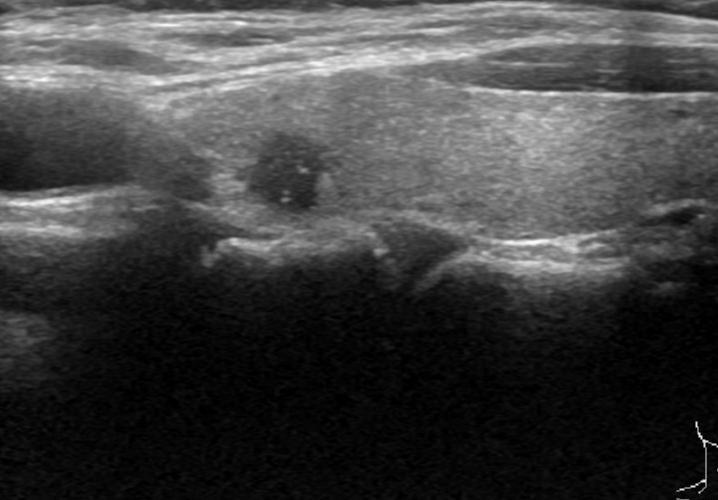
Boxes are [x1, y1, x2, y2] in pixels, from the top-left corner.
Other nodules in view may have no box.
Still image from a thyroid ultrasound examination.
Thyroid nodule at [244, 125, 332, 218]. Malignant on biopsy.